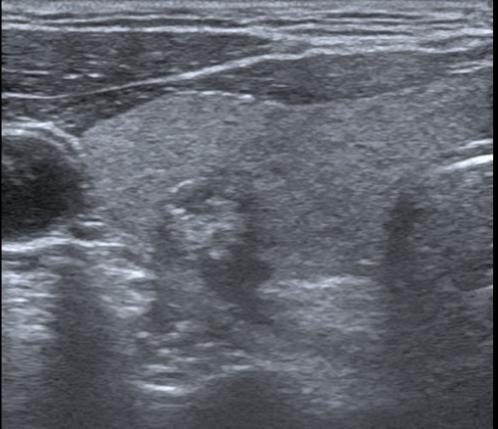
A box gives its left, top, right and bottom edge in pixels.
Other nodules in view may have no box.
Ultrasound of the thyroid gland, two-dimensional grey-scale view.
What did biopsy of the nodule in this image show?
Biopsy showed a malignant nodule.
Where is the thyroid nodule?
[149, 165, 262, 301]